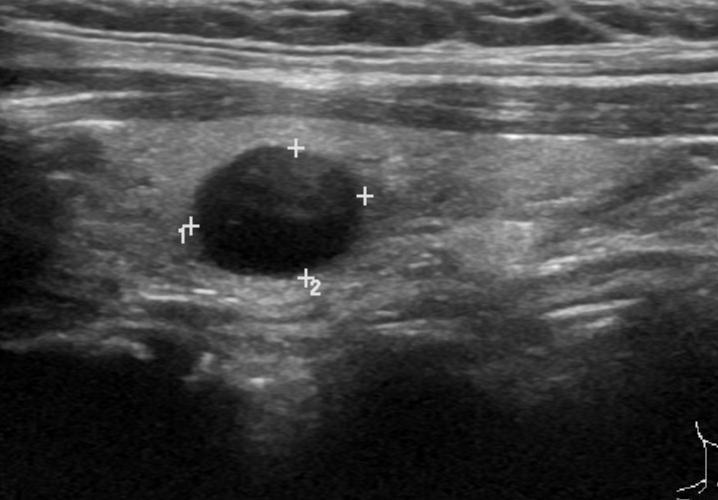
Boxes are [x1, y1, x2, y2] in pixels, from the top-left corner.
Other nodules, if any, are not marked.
Neck ultrasound showing the thyroid, grey scale.
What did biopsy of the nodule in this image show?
It was benign on biopsy.
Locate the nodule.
[188, 146, 372, 282]